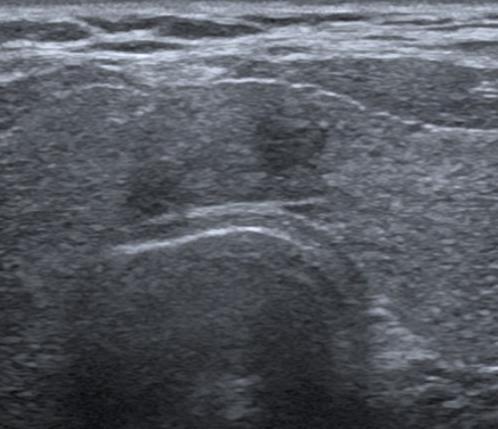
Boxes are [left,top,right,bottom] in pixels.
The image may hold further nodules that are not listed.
This is a B-mode ultrasound image of the thyroid gland.
{"nodules": [{"box": [245,97,342,185]}], "biopsy": "malignant"}